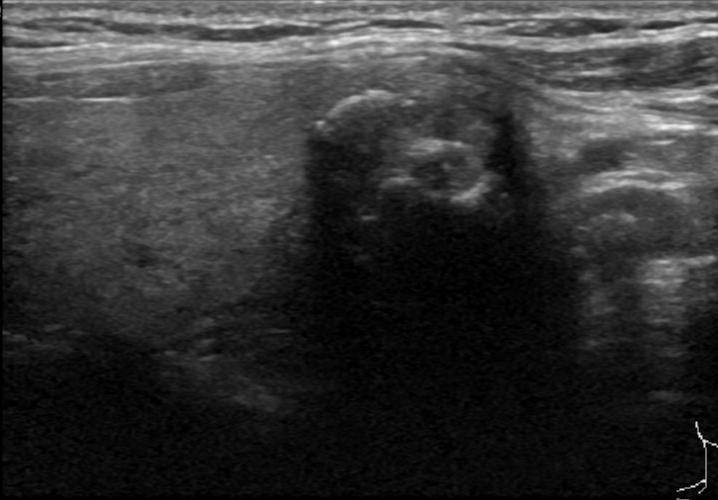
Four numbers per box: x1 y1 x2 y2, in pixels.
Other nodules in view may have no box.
Thyroid sonogram, B-mode.
Nodule: (299 71 510 228)
Biopsy result: malignant